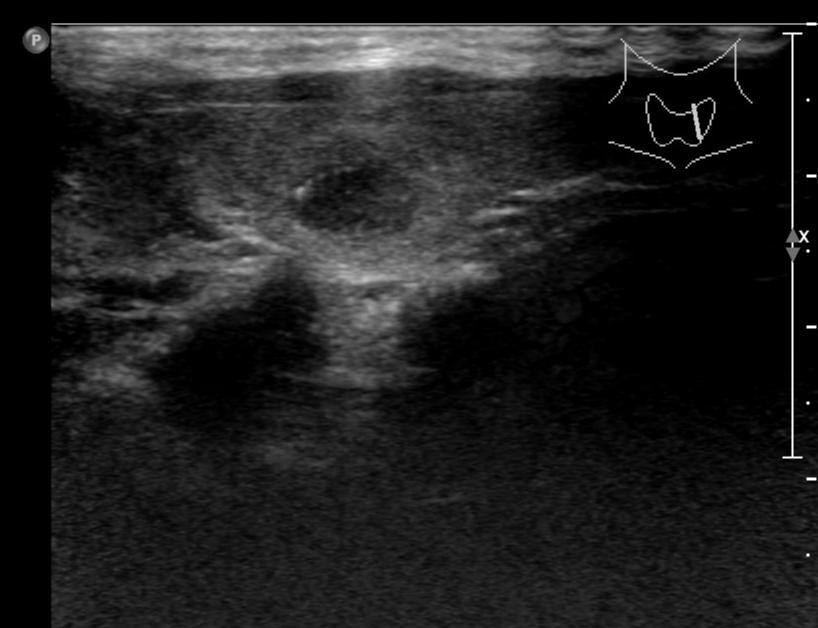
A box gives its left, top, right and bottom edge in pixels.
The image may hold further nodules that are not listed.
Grey-scale thyroid ultrasound image.
There is a thyroid nodule at [284, 134, 440, 246]. The biopsy-confirmed diagnosis is malignant.